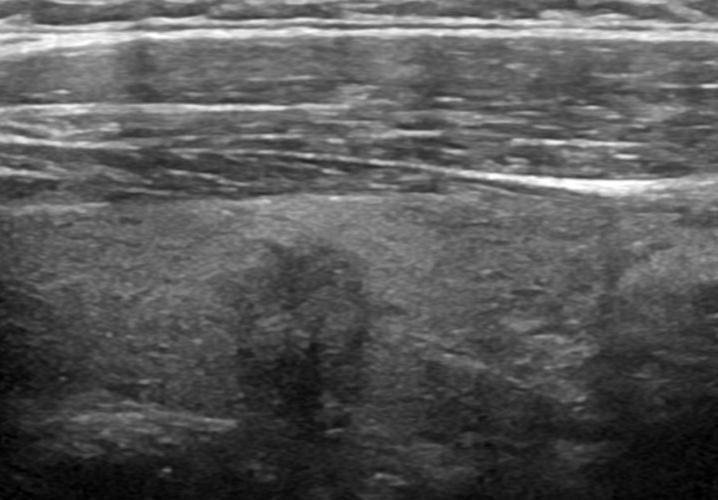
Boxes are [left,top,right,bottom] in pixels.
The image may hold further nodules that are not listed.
Still image from a thyroid ultrasound examination.
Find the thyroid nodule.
[215,228,373,399]
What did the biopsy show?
Malignant.